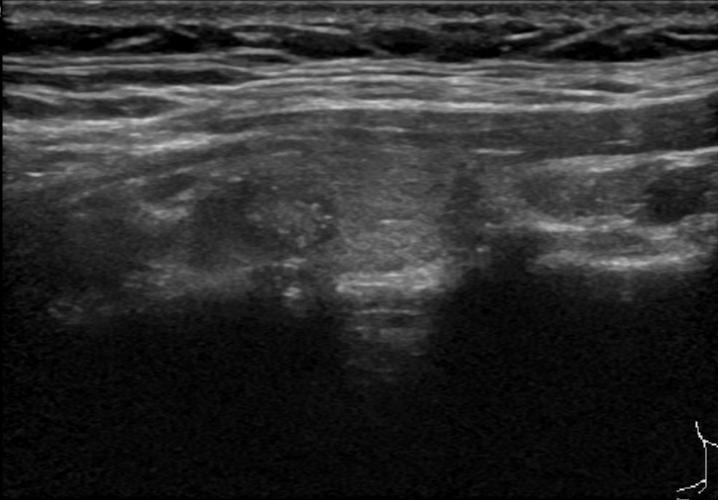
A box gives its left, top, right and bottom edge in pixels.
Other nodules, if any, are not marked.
Still image from a thyroid ultrasound examination.
FINDINGS
A thyroid nodule is seen at [230, 174, 347, 270].
BIOPSY
Malignant nodule.